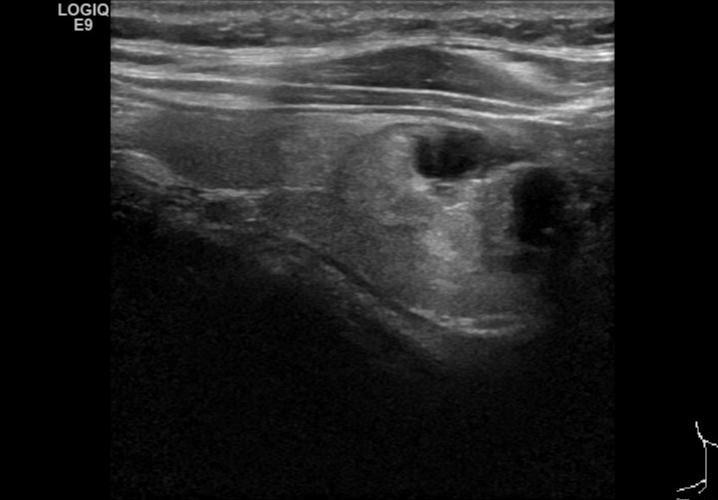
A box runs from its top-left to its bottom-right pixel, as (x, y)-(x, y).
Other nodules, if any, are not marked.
Ultrasound of the thyroid gland, two-dimensional grey-scale view.
Location: (327, 109)-(593, 295)
Pathology: benign